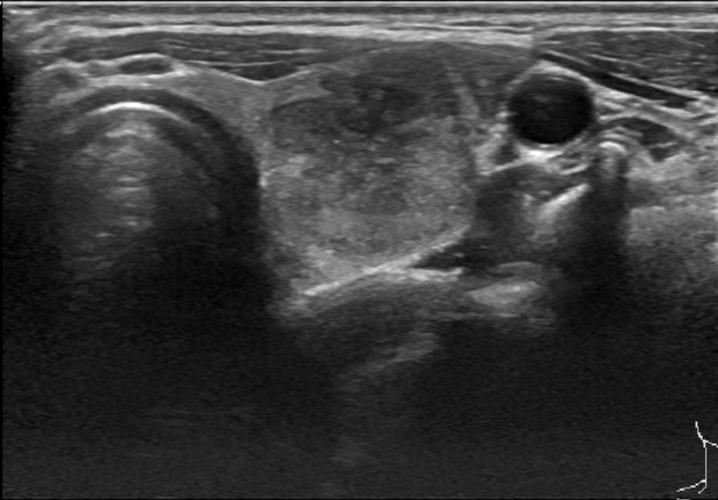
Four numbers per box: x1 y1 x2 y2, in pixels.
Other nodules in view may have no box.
B-mode ultrasound of the thyroid.
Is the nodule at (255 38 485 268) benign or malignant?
Malignant.